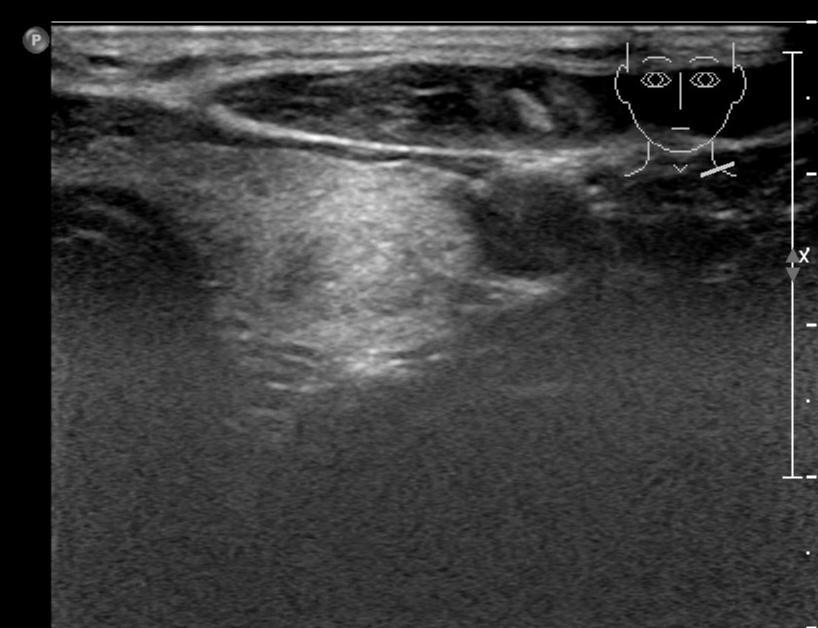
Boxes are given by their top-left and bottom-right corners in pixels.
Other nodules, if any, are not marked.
Grey-scale thyroid ultrasound image.
A thyroid nodule is seen at (266,211) to (443,328). The biopsy-confirmed diagnosis is benign.